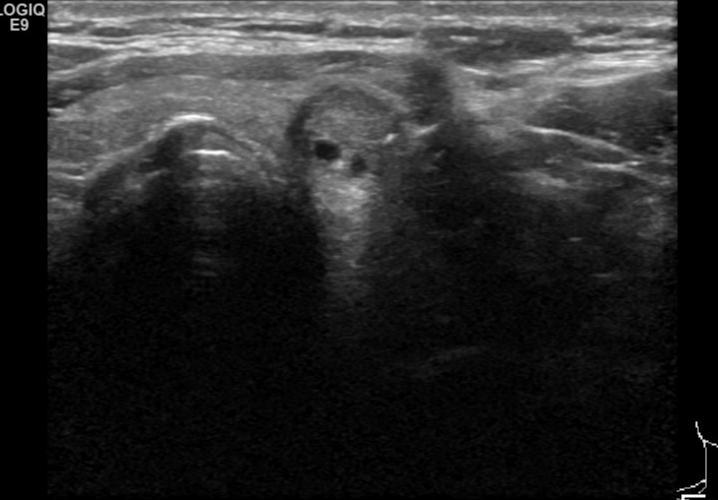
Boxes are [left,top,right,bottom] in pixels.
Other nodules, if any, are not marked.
B-mode thyroid ultrasound.
A benign thyroid nodule, confirmed by biopsy, at [279,75,426,187].